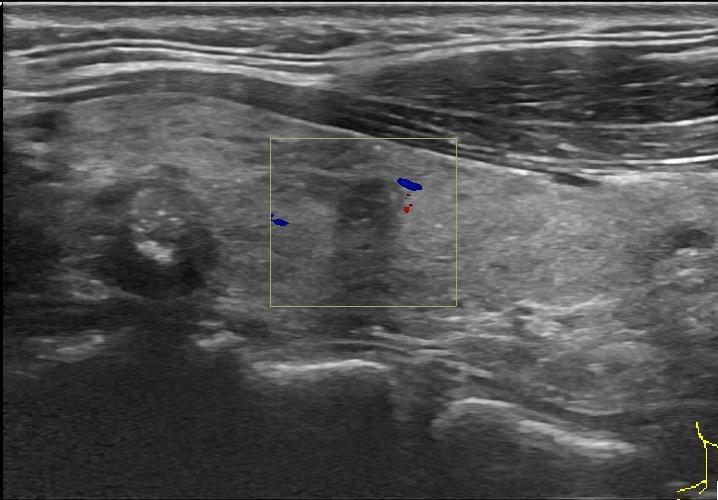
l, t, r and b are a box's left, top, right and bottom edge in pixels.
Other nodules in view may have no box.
Thyroid ultrasound.
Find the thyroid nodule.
The nodule is at (l=70, t=175, r=225, b=310).
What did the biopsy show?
Malignant on biopsy.